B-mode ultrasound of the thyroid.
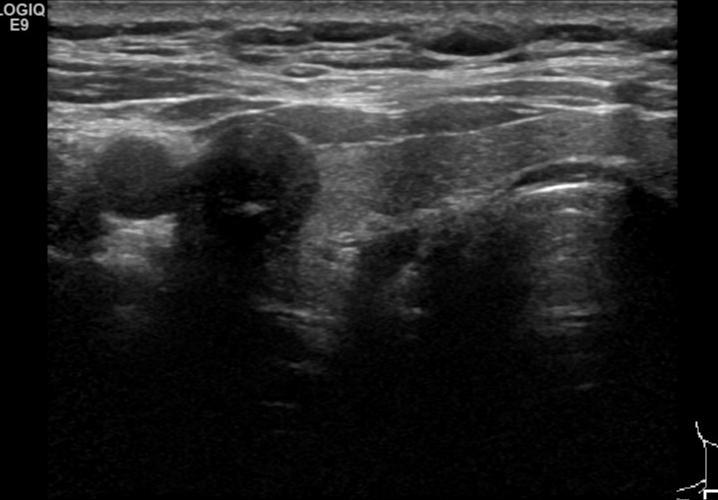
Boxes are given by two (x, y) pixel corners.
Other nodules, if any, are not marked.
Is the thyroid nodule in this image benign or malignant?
It was malignant on biopsy.
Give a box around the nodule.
At (177, 111)-(330, 275).